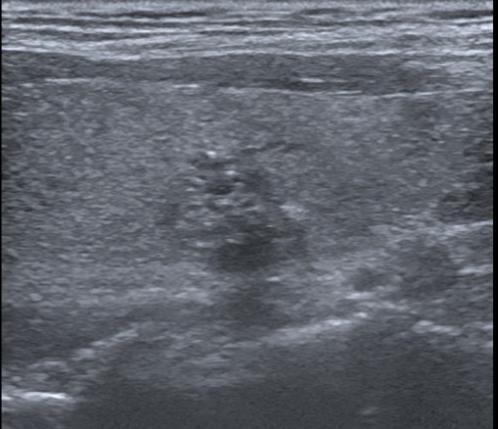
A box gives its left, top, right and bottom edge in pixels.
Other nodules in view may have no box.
Neck ultrasound showing the thyroid, grey scale.
Finding: The nodule is at [162, 143, 307, 280].
Outcome: Malignant.